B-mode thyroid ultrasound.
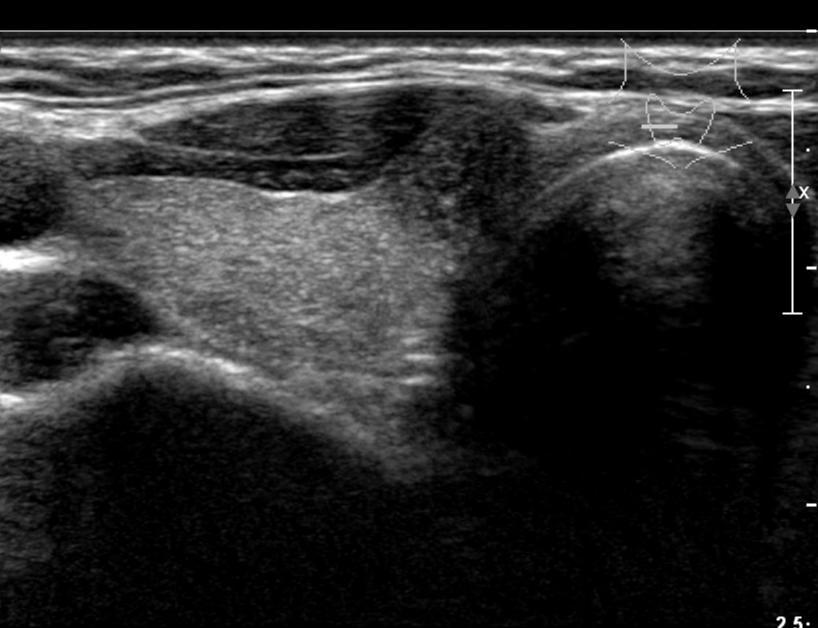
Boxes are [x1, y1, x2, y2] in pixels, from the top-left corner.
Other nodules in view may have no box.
{"nodules": [{"box": [399, 91, 530, 248]}], "biopsy": "malignant"}